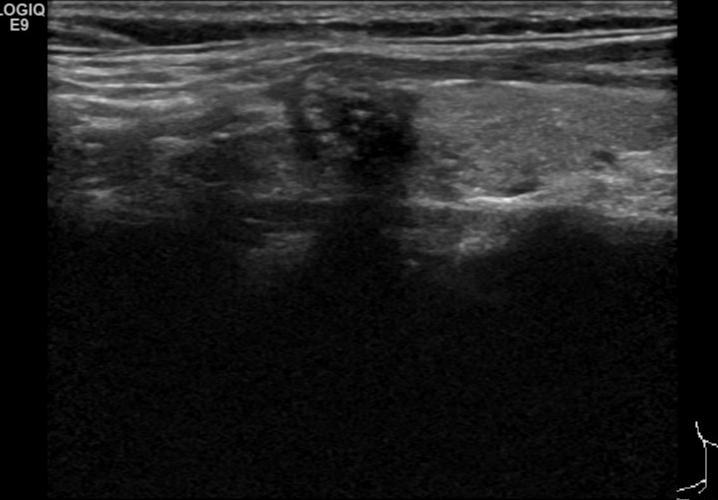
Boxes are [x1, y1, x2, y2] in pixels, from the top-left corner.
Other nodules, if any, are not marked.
Neck ultrasound showing the thyroid, grey scale.
biopsy: malignant
nodule box: [279, 59, 432, 172]